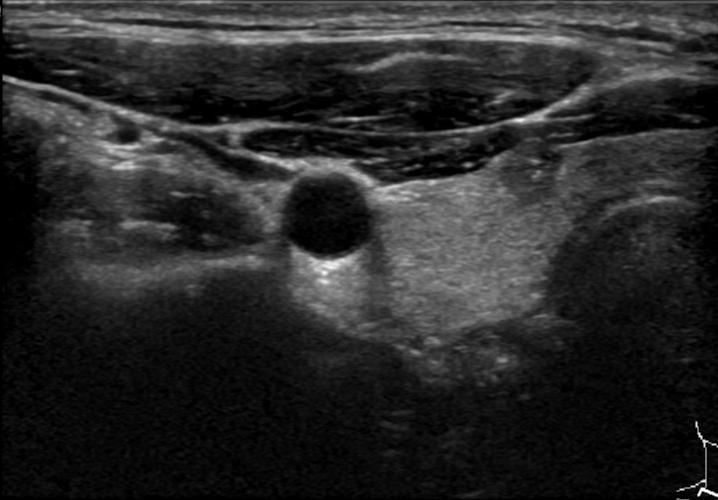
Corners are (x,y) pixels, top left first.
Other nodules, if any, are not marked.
Neck ultrasound showing the thyroid, grey scale.
The nodule is at (497,134) to (565,211). The biopsy-confirmed diagnosis is malignant.